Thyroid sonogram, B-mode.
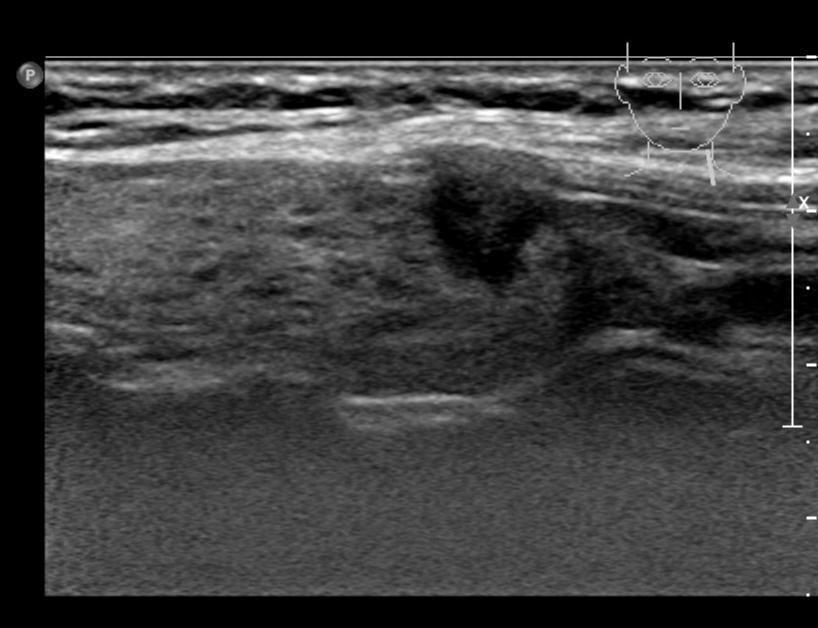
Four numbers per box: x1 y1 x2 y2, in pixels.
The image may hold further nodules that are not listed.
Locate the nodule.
The nodule is at (409 154 554 306).
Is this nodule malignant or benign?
Malignant.